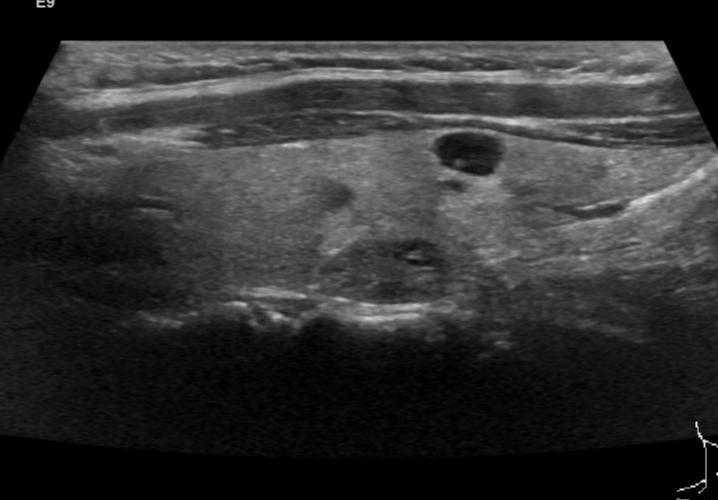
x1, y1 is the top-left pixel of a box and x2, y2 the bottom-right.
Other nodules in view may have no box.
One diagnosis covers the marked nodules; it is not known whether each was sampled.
Grey-scale thyroid ultrasound image.
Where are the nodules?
(x1=319 y1=224 x2=458 y2=315); (x1=430 y1=121 x2=503 y2=183) (left to right).
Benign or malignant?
Recorded diagnosis for the nodules together: benign.